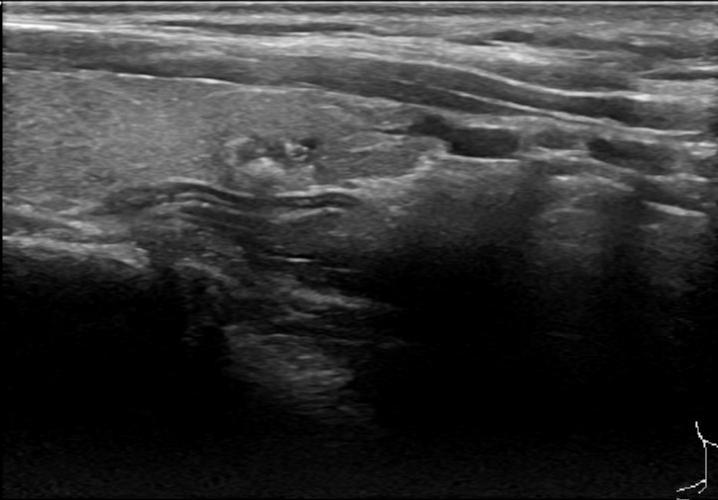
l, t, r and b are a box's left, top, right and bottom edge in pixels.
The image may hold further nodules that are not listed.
B-mode ultrasound of the thyroid.
At (l=203, t=121, r=323, b=190) there is a thyroid nodule that proved malignant on biopsy.